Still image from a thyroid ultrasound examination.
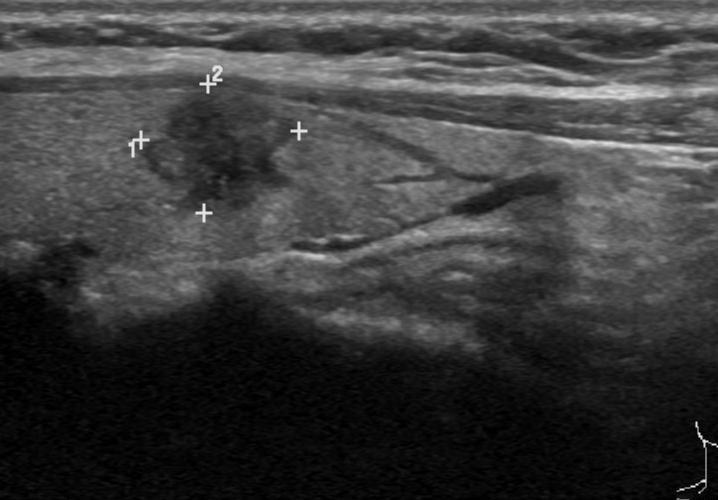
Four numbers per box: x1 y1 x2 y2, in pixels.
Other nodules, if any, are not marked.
Findings: The nodule is at (135 86 293 199).
Pathology: Malignant.